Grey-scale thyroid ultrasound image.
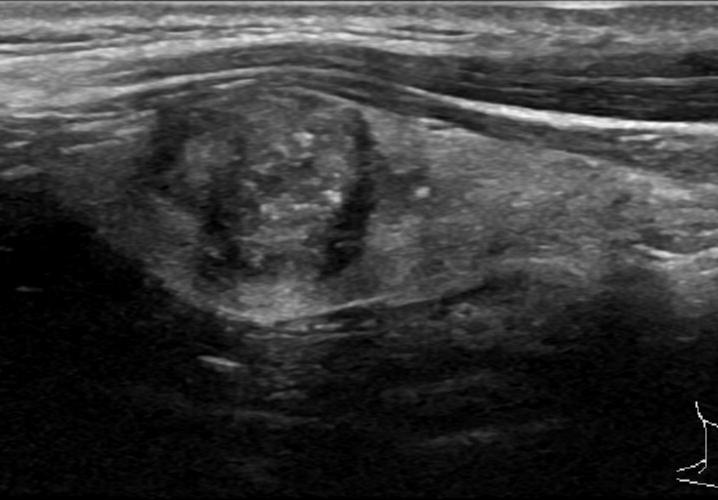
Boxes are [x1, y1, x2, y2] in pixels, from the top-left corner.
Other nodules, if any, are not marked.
{"nodules": [{"box": [133, 70, 383, 294]}], "biopsy": "malignant"}